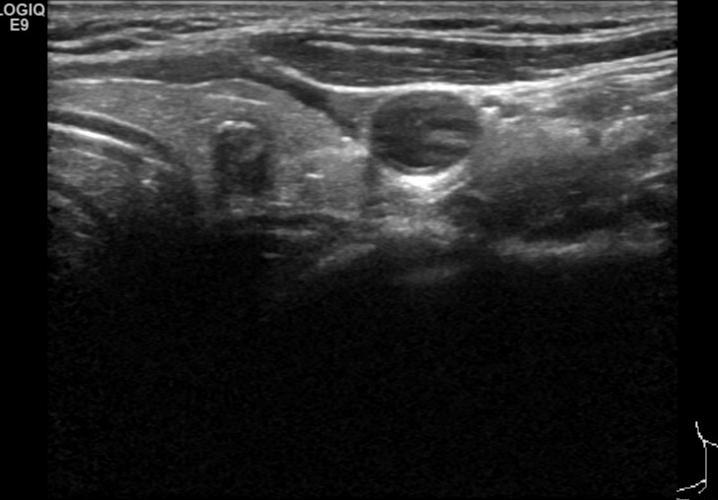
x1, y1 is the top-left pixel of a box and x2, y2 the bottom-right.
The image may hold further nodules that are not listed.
Grey-scale thyroid ultrasound image.
A thyroid nodule is seen at (x1=203 y1=111 x2=281 y2=183). The biopsy-confirmed diagnosis is malignant.